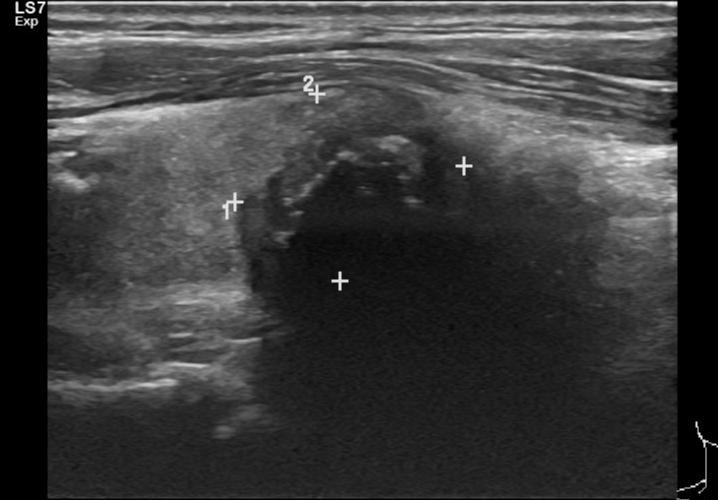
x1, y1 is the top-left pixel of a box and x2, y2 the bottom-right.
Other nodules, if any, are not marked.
Grey-scale thyroid ultrasound image.
At (x1=239 y1=106 x2=448 y2=274) there is a thyroid nodule that proved malignant on biopsy.